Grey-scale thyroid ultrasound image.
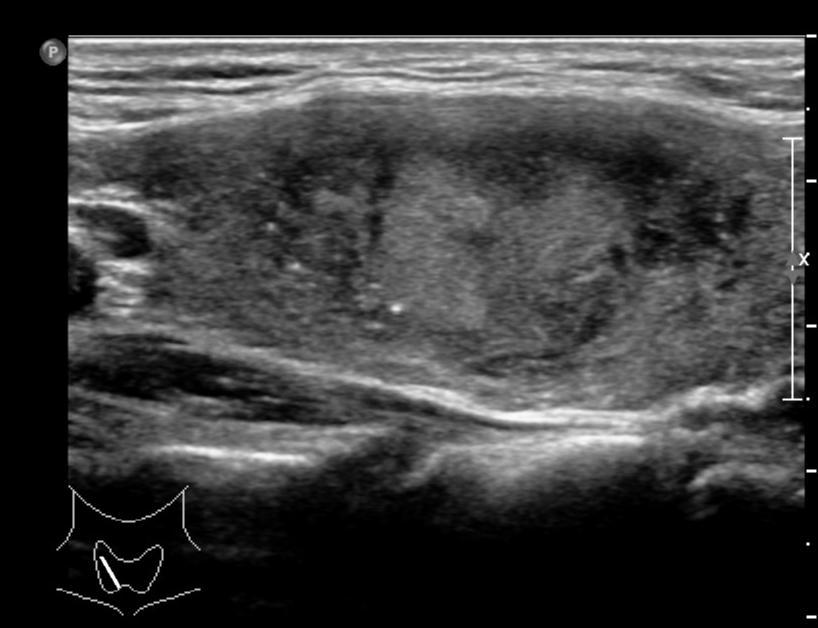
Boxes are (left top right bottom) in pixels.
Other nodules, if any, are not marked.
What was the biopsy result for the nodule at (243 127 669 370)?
It was malignant on biopsy.